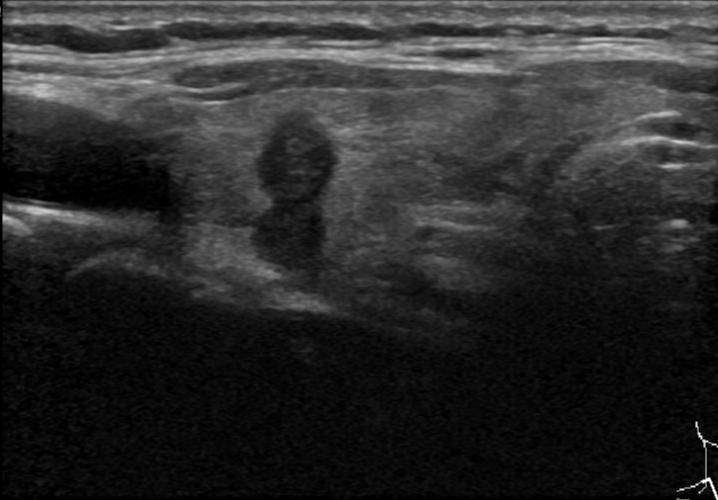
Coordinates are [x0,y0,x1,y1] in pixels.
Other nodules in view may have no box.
Still image from a thyroid ultrasound examination.
{"nodules": [{"box": [245,102,345,282]}], "biopsy": "malignant"}